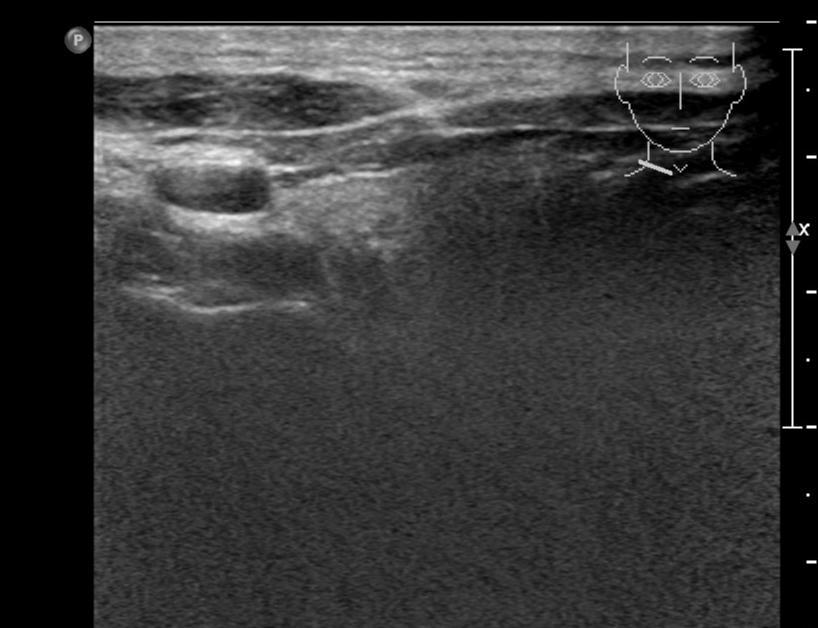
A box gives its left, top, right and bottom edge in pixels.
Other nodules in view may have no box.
Still image from a thyroid ultrasound examination.
Findings: A thyroid nodule occupies [312, 187, 406, 281].
Pathology: Malignant.